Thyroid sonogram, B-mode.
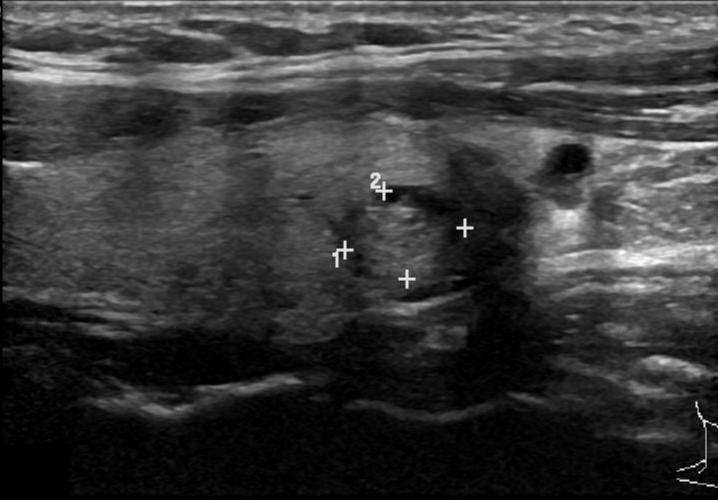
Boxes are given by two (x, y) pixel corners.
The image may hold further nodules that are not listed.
At (338, 190)-(460, 284) there is a thyroid nodule that proved benign on biopsy.